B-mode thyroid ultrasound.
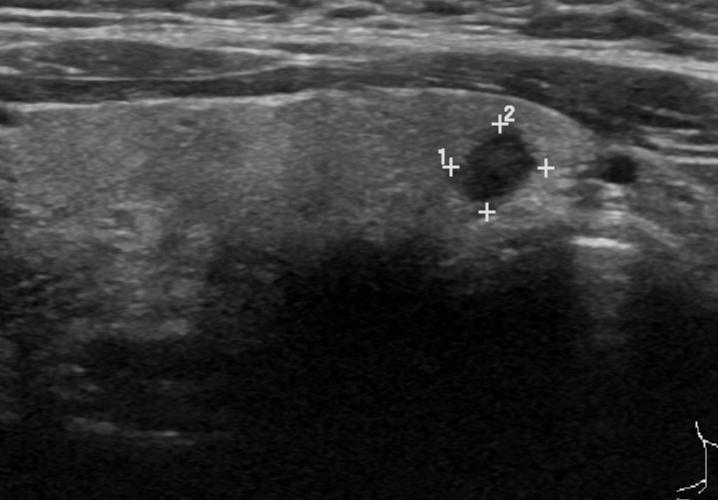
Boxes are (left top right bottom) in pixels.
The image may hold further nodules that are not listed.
Findings: There is a thyroid nodule at (449 125 534 206).
Pathology: Malignant nodule.